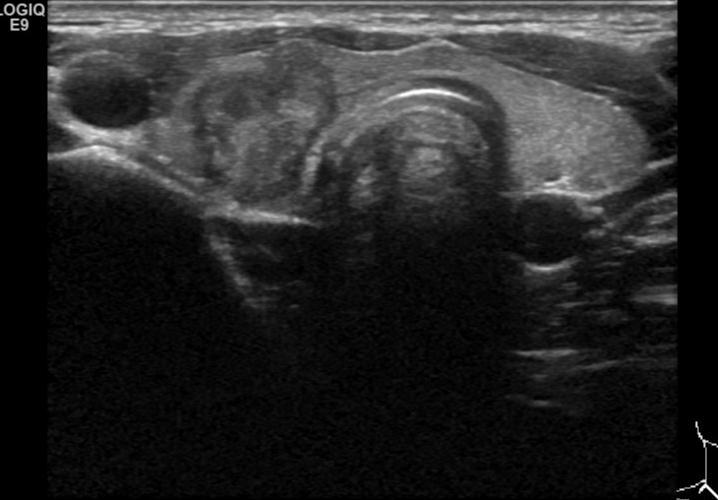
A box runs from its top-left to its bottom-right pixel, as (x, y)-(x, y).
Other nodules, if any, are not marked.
Ultrasound of the thyroid gland, two-dimensional grey-scale view.
Location: (175, 38)-(351, 209)
Pathology: malignant